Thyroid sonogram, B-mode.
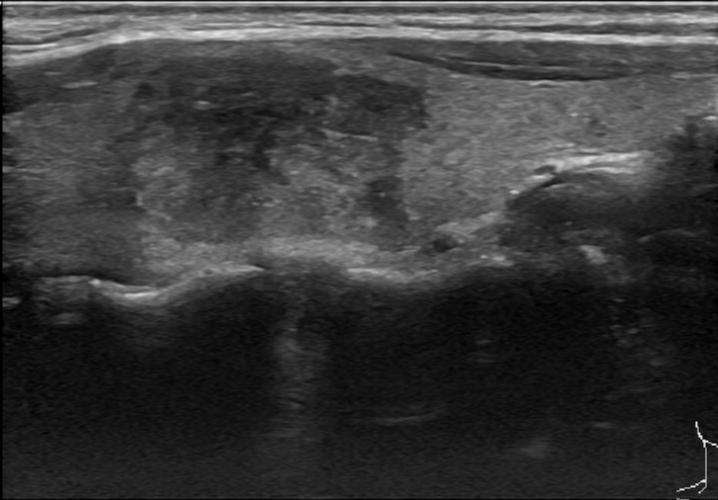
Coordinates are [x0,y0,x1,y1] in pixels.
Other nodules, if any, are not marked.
nodule box: [103,43,434,253]
biopsy: malignant